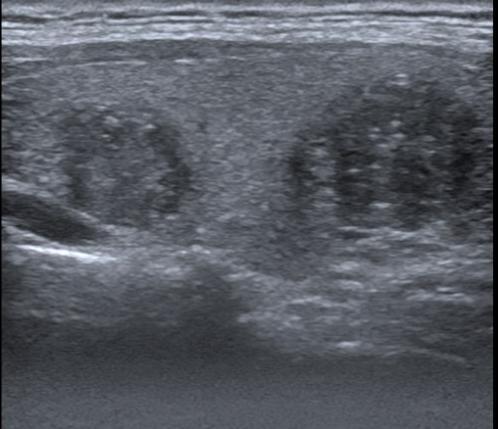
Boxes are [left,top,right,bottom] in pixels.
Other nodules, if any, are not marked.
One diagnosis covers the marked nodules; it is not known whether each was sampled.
Still image from a thyroid ultrasound examination.
There are two marked nodules: [58,101,206,227]; [277,53,484,249] (left to right). One diagnosis is recorded for this image: malignant.